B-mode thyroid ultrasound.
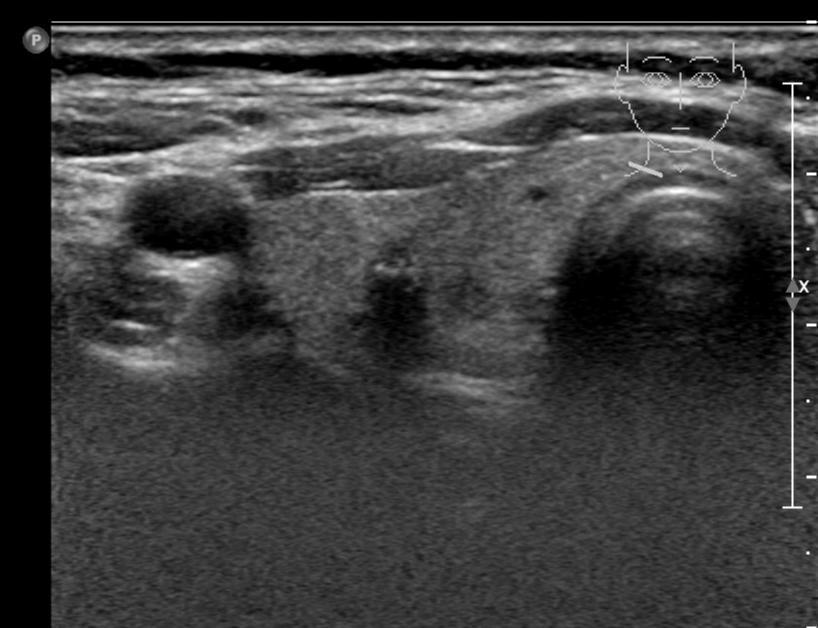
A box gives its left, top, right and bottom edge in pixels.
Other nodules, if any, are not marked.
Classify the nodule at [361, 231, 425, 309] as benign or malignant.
It was malignant on biopsy.